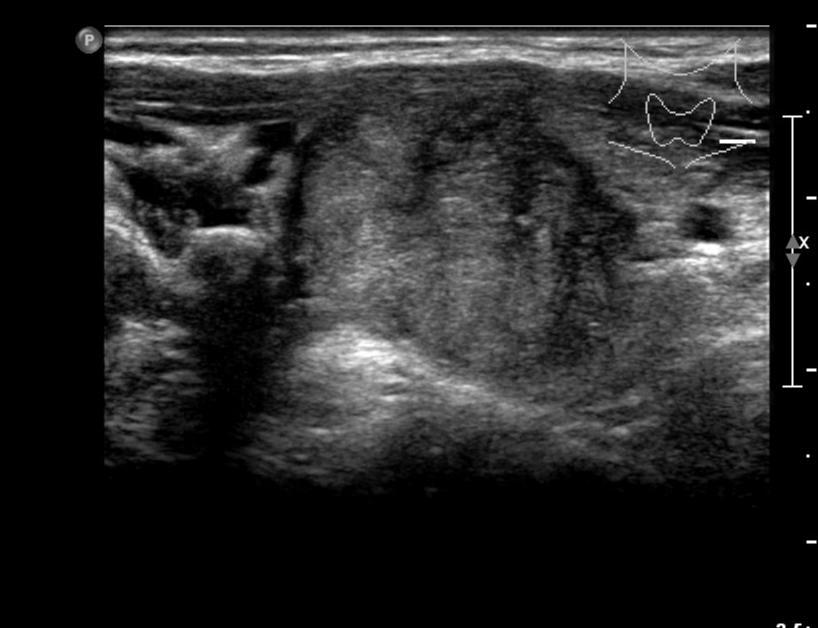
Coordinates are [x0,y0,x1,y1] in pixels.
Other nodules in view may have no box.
This is a B-mode ultrasound image of the thyroid gland.
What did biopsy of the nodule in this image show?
Biopsy showed a malignant nodule.
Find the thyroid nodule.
At [275,82,627,384].